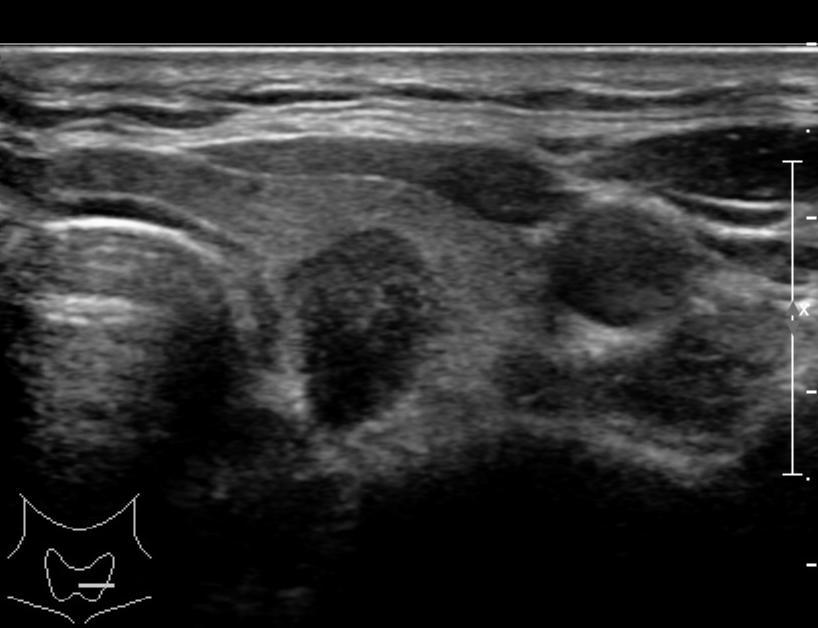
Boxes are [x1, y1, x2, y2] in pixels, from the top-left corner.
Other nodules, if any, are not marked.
Still image from a thyroid ultrasound examination.
{"nodules": [{"box": [284, 210, 448, 444]}], "biopsy": "malignant"}